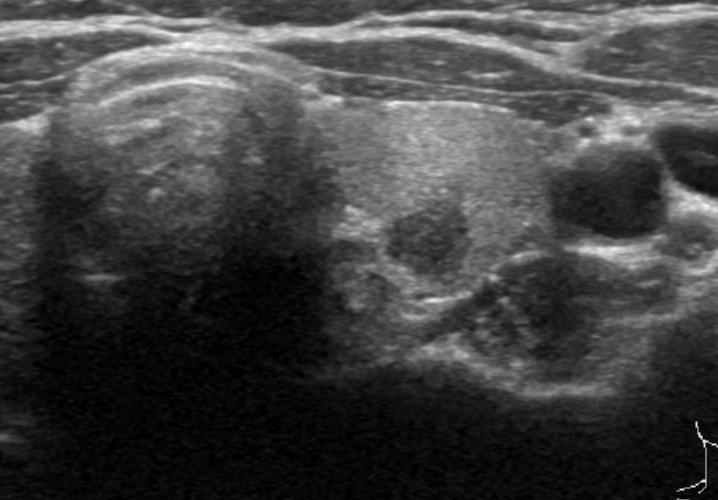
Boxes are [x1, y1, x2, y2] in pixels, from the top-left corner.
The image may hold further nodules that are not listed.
Neck ultrasound showing the thyroid, grey scale.
Thyroid nodule at [381, 193, 473, 290]. Malignant on biopsy.